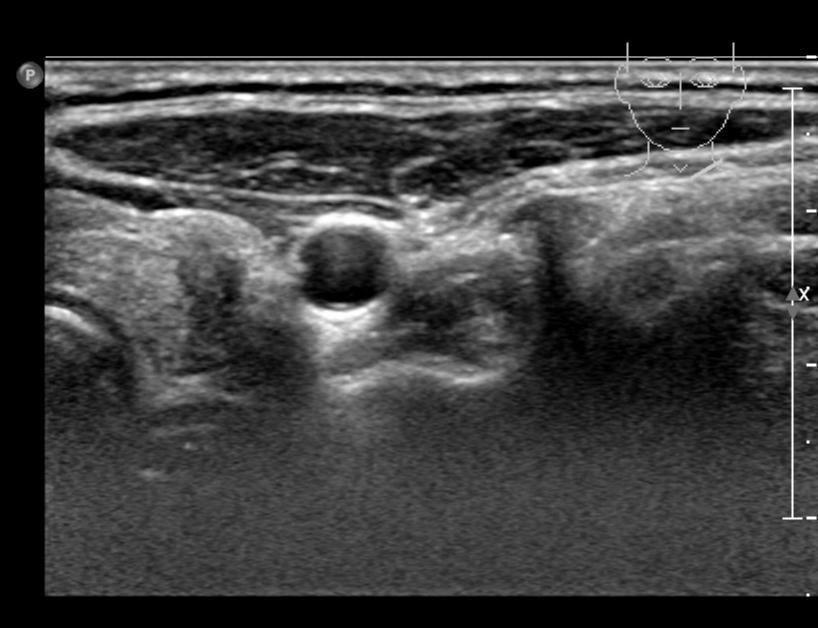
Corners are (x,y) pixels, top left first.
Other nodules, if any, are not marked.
Neck ultrasound showing the thyroid, grey scale.
Finding: A nodule lies at (170,231) to (250,312). Its width is about a tenth of the image's.
Outcome: Malignant nodule.